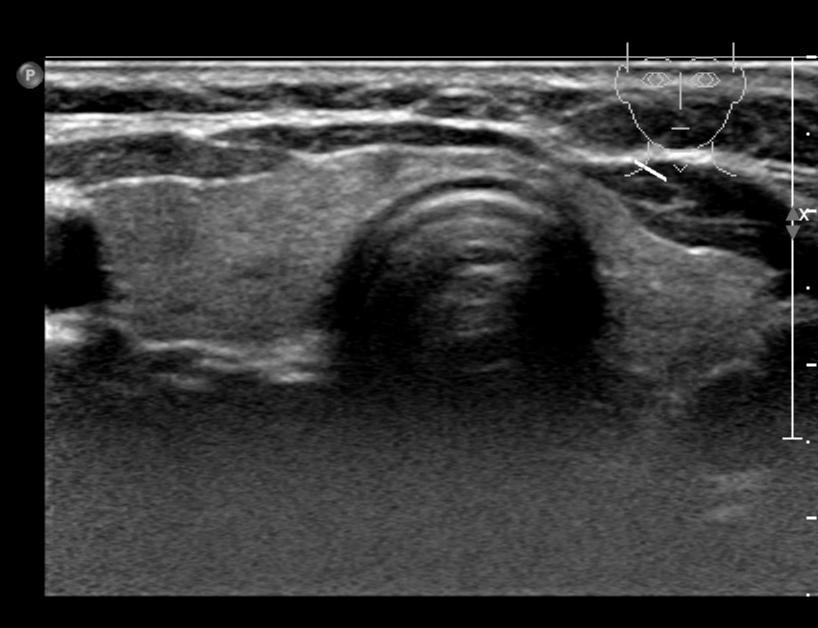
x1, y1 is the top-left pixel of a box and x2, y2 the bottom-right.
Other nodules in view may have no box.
Grey-scale thyroid ultrasound image.
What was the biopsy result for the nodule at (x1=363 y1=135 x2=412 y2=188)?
Malignant on biopsy.